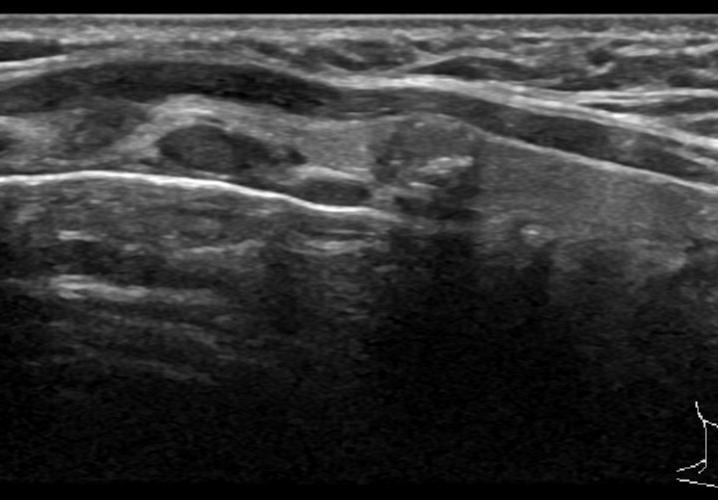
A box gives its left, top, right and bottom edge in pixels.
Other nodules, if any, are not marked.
Grey-scale thyroid ultrasound image.
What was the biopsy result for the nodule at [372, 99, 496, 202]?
Malignant on biopsy.